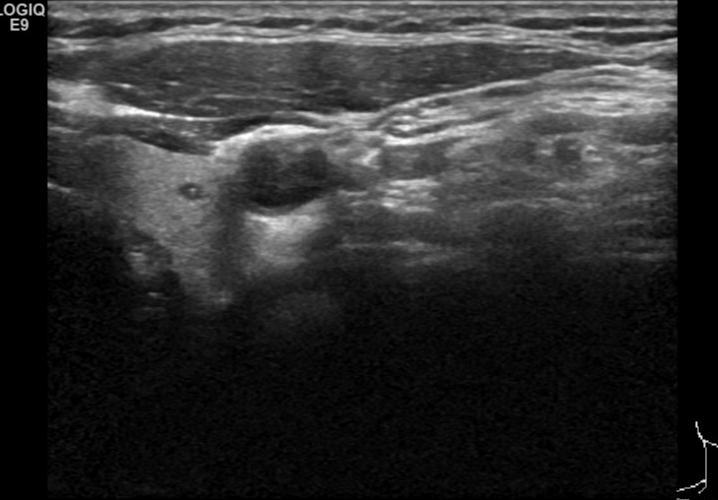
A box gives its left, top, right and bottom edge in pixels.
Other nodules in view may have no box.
B-mode thyroid ultrasound.
{"nodules": [{"box": [174, 179, 211, 212]}], "biopsy": "benign"}